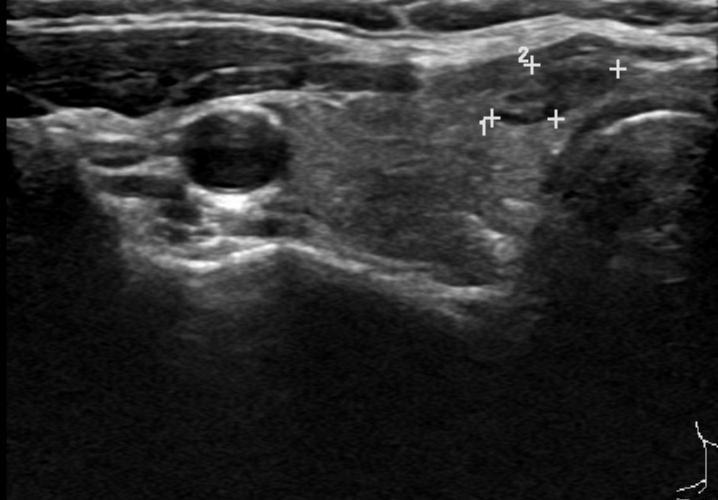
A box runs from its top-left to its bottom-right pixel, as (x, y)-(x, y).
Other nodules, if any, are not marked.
B-mode thyroid ultrasound.
Findings: There is a thyroid nodule at (490, 67)-(610, 129).
Pathology: Benign nodule.